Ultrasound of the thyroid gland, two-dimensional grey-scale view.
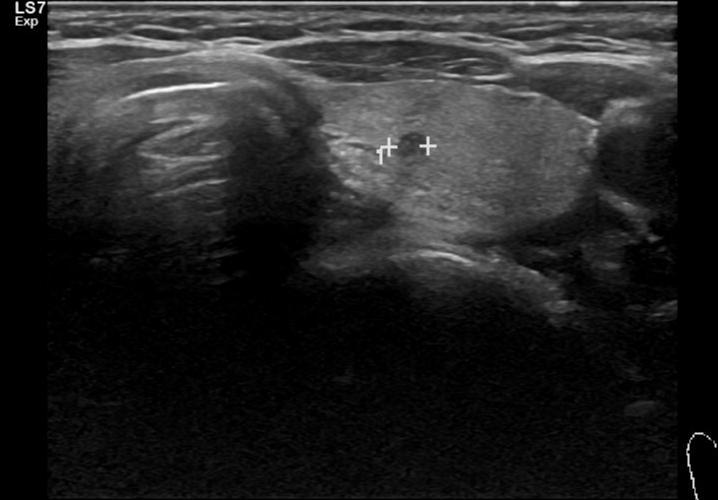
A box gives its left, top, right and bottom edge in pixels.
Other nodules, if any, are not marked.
Findings: There is a thyroid nodule at [390, 126, 426, 167].
Pathology: Benign.